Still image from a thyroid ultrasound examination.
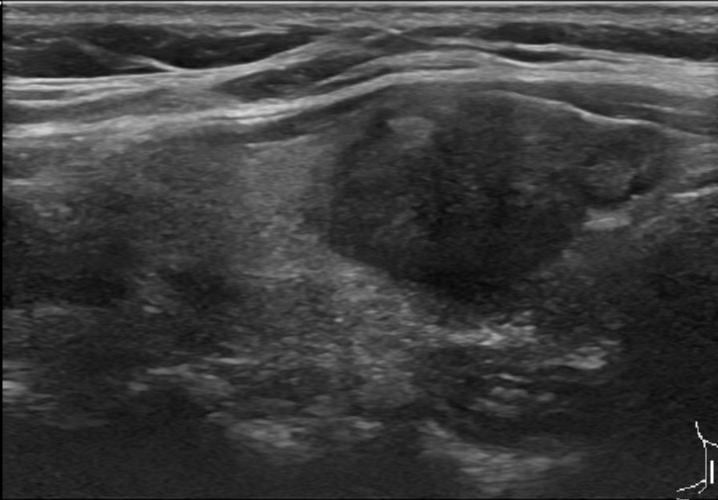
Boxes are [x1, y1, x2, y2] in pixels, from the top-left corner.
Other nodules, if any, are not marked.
Findings: There is a thyroid nodule at [312, 87, 668, 319]. It spans about half of the image width.
Pathology: Malignant nodule.